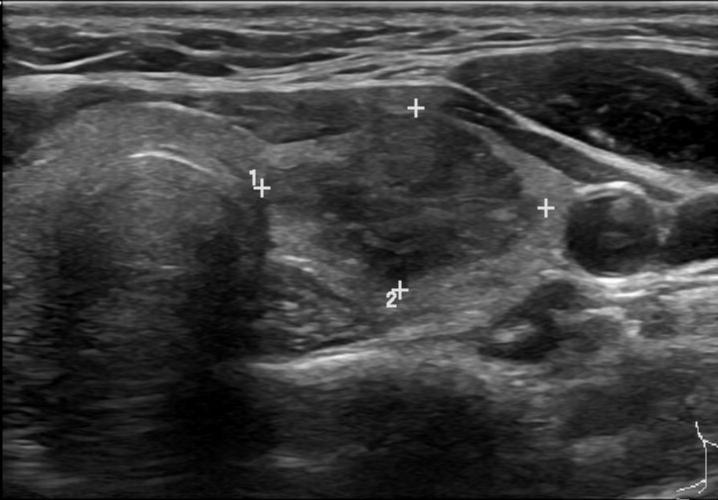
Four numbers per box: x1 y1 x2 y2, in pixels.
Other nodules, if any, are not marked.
Ultrasound of the thyroid gland, two-dimensional grey-scale view.
Malignant nodule (biopsy-confirmed): (277 114 539 288).